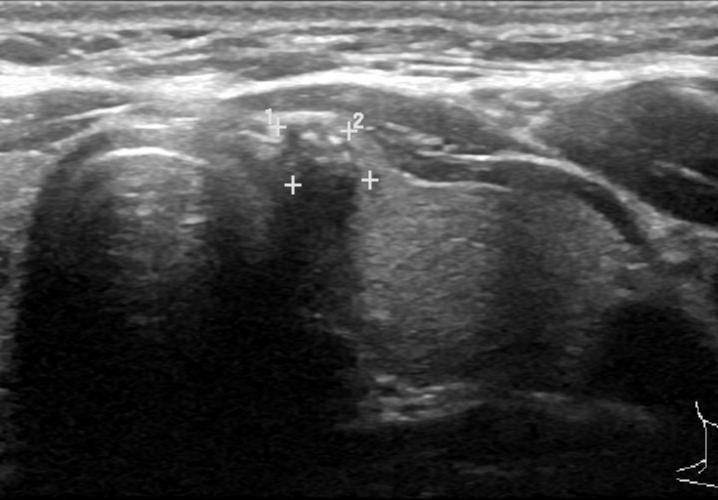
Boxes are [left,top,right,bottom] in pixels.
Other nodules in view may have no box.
Neck ultrasound showing the thyroid, grey scale.
Location: [282,118,367,187]
Pathology: malignant